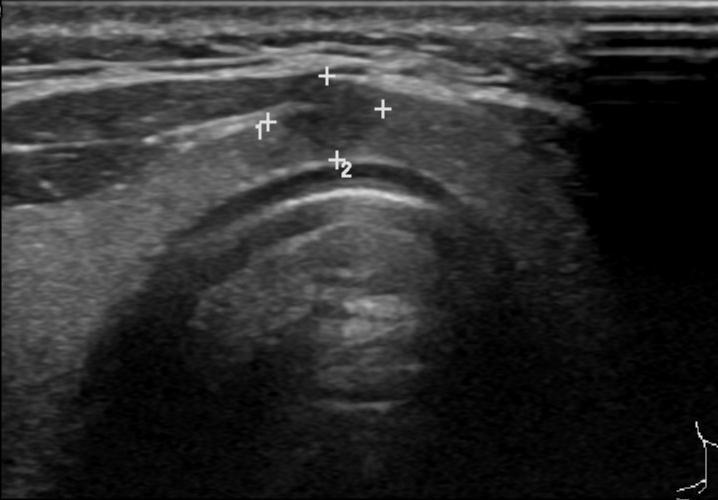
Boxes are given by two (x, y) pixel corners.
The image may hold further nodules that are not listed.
Still image from a thyroid ultrasound examination.
Pathology: malignant
Location: (272, 81)-(376, 155)